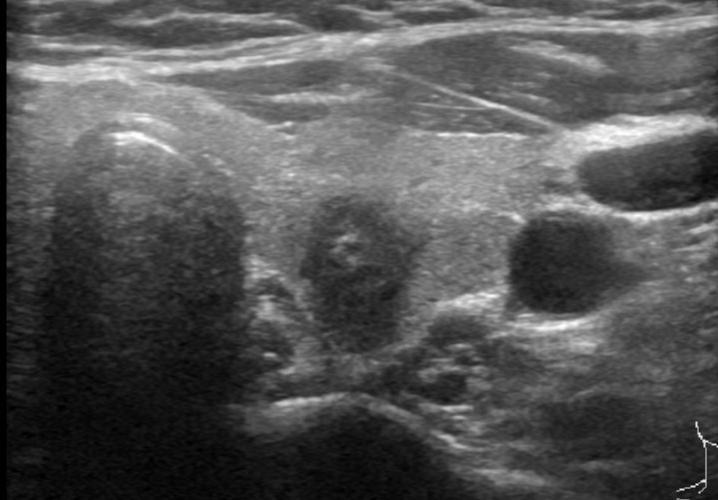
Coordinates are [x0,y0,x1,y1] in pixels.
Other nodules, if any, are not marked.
Thyroid sonogram, B-mode.
{"nodules": [{"box": [285,182,430,362]}], "biopsy": "malignant"}